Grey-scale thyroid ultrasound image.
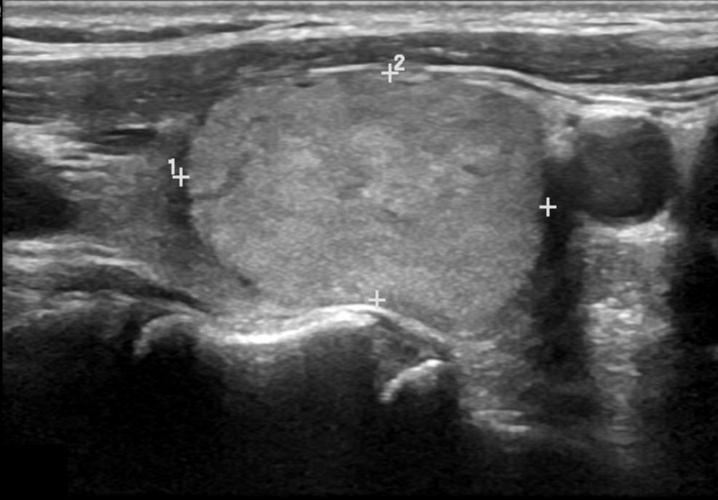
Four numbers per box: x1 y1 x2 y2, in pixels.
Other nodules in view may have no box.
A thyroid nodule is seen at (189 62 551 335). The biopsy-confirmed diagnosis is benign.